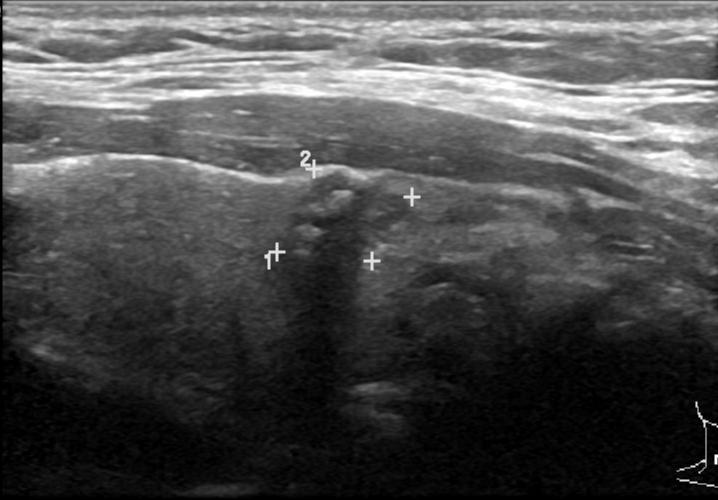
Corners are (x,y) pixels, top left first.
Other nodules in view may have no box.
Still image from a thyroid ultrasound examination.
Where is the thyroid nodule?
The nodule is at (274,181) to (408,262).
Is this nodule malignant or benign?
Biopsy showed a malignant nodule.